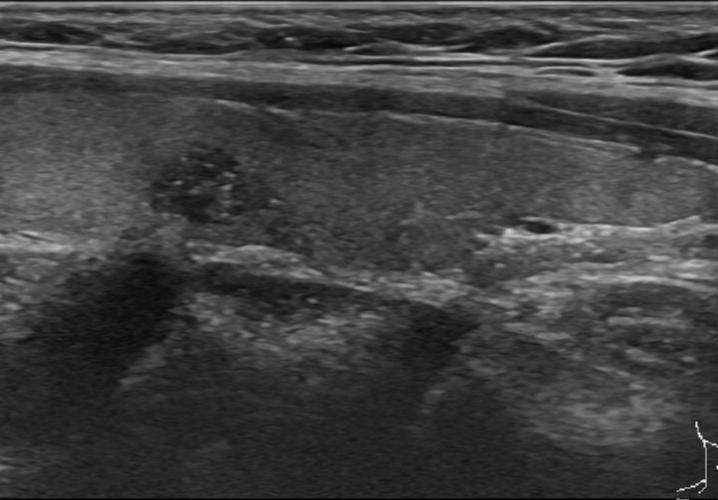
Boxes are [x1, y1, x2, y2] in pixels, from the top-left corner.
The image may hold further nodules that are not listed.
B-mode thyroid ultrasound.
{"nodules": [{"box": [139, 132, 284, 228]}], "biopsy": "malignant"}